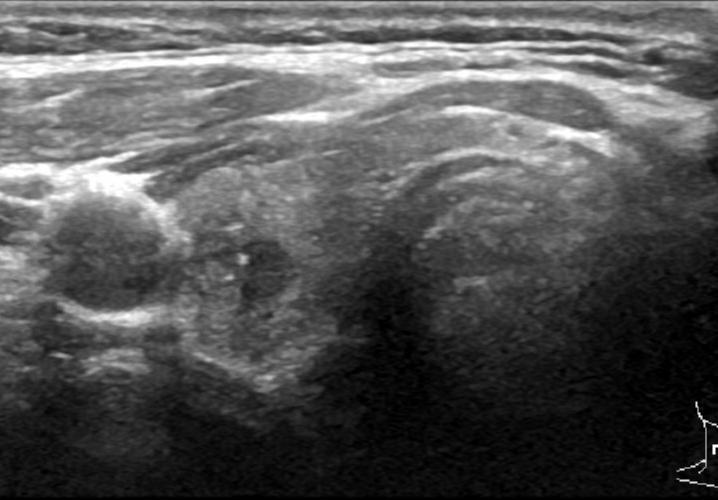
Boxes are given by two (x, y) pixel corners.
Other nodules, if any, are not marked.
Neck ultrasound showing the thyroid, grey scale.
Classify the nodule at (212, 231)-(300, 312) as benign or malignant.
Biopsy showed a malignant nodule.